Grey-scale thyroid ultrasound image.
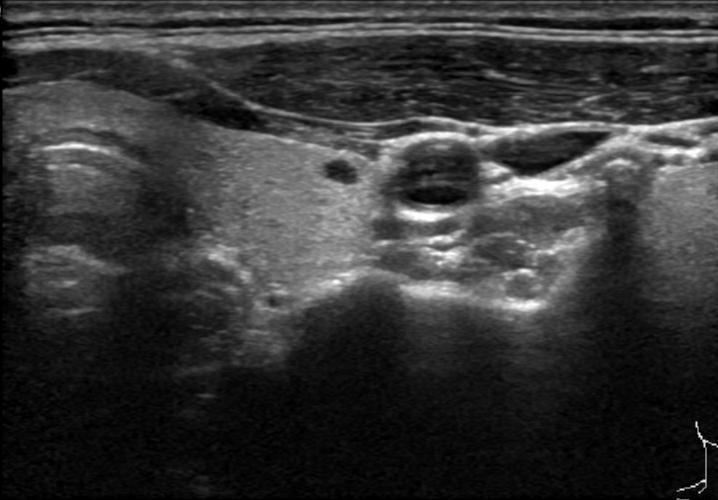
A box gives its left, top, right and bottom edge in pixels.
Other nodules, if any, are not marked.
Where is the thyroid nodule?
The nodule is at [317, 147, 362, 192].
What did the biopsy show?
Benign.